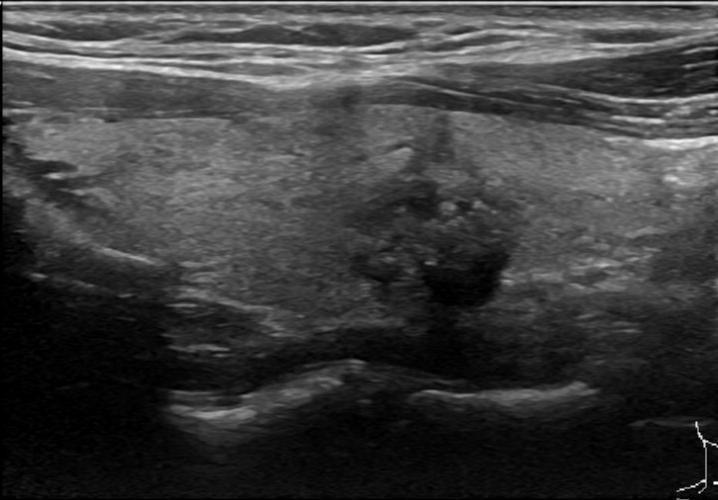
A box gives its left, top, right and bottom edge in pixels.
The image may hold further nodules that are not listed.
Thyroid sonogram, B-mode.
Findings: A nodule lies at [345, 146, 529, 329].
Pathology: Malignant.